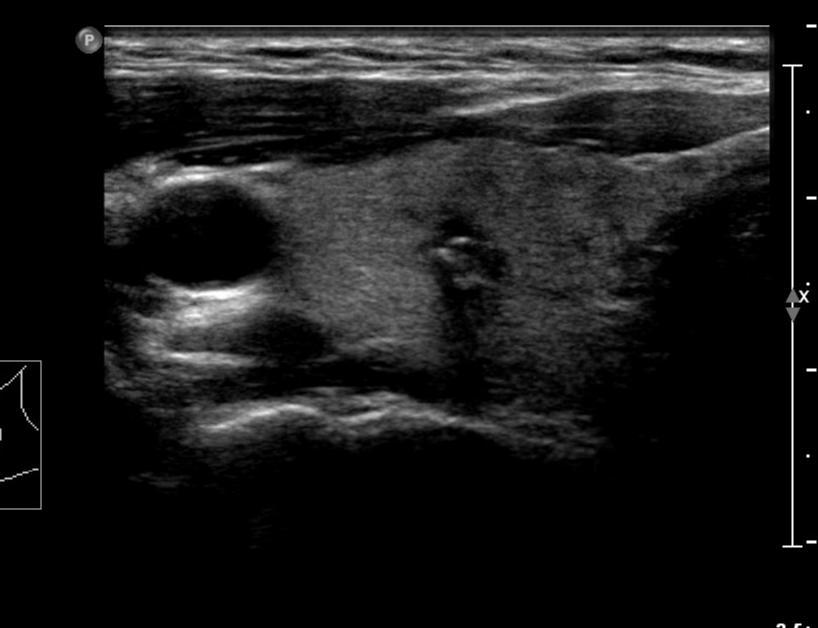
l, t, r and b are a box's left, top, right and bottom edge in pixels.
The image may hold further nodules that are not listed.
Neck ultrasound showing the thyroid, grey scale.
A nodule lies at (l=414, t=214, r=509, b=317). It spans about an eighth of the image width. Biopsy confirmed a malignant nodule.